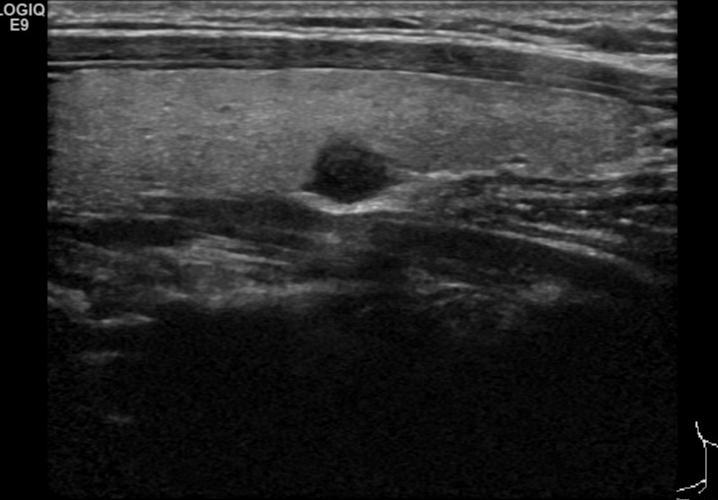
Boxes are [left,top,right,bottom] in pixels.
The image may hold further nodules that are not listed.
This is a B-mode ultrasound image of the thyroid gland.
At [292,127,409,210] there is a thyroid nodule that proved malignant on biopsy.